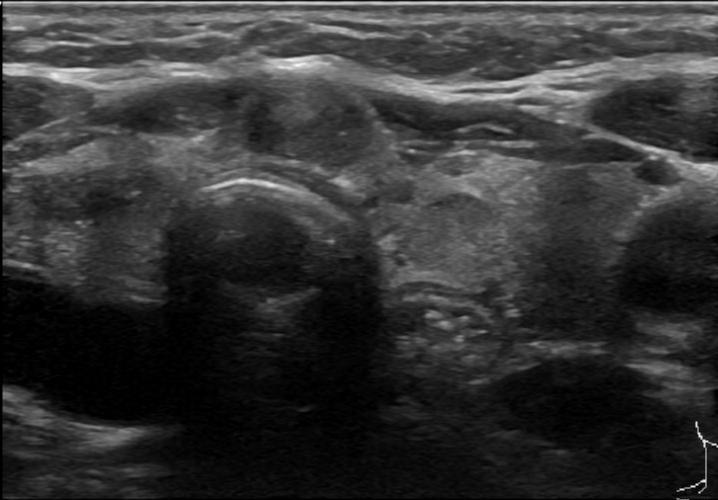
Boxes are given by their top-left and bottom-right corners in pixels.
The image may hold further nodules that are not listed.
Neck ultrasound showing the thyroid, grey scale.
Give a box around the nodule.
(235,69) to (373,173)
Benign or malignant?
Malignant on biopsy.